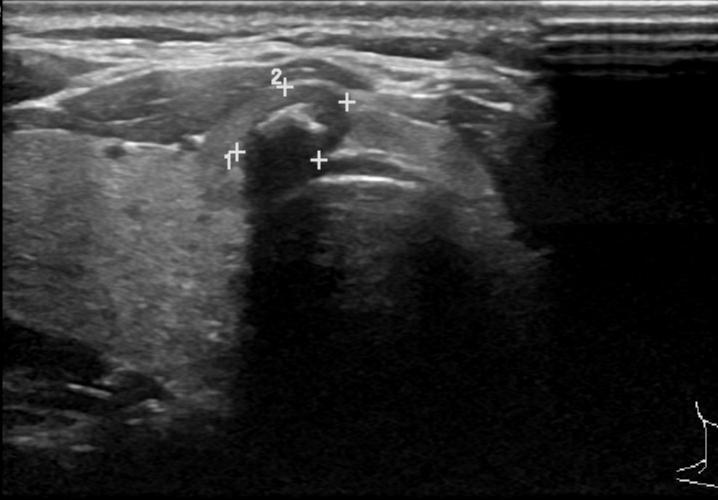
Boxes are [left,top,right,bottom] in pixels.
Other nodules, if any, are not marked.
Thyroid sonogram, B-mode.
FINDINGS
A thyroid nodule is seen at [247,98,337,155]. It spans about an eighth of the image width.
BIOPSY
Malignant nodule.